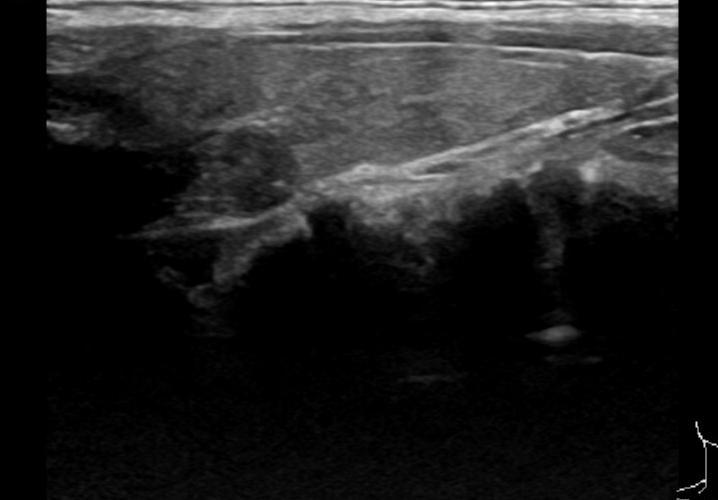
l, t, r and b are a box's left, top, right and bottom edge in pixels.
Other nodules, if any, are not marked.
Grey-scale thyroid ultrasound image.
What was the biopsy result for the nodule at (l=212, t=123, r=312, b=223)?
Biopsy showed a malignant nodule.